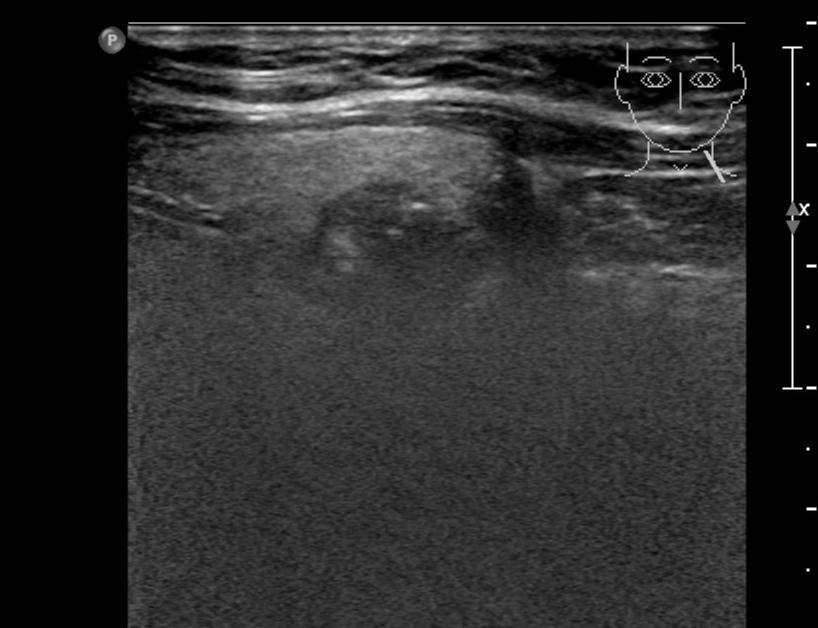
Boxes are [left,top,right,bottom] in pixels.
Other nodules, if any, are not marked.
Still image from a thyroid ultrasound examination.
There is a thyroid nodule at [299,173,468,276]. It spans about a fifth of the image width. The biopsy-confirmed diagnosis is malignant.